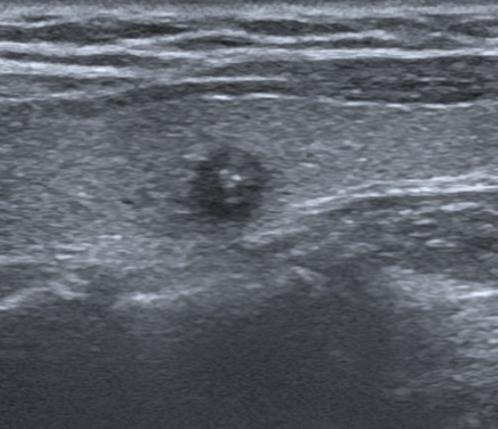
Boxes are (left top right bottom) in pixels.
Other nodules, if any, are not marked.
B-mode thyroid ultrasound.
A malignant thyroid nodule, confirmed by biopsy, at (185 139 271 224). Its width is about a sixth of the image's.